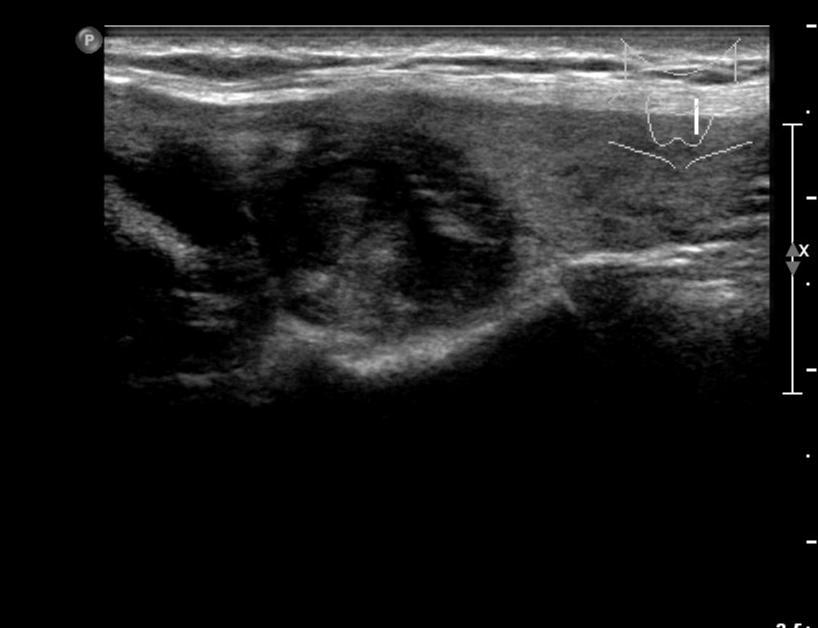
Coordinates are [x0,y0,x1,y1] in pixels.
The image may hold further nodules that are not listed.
Thyroid sonogram, B-mode.
{"nodules": [{"box": [248,110,540,349]}], "biopsy": "malignant"}